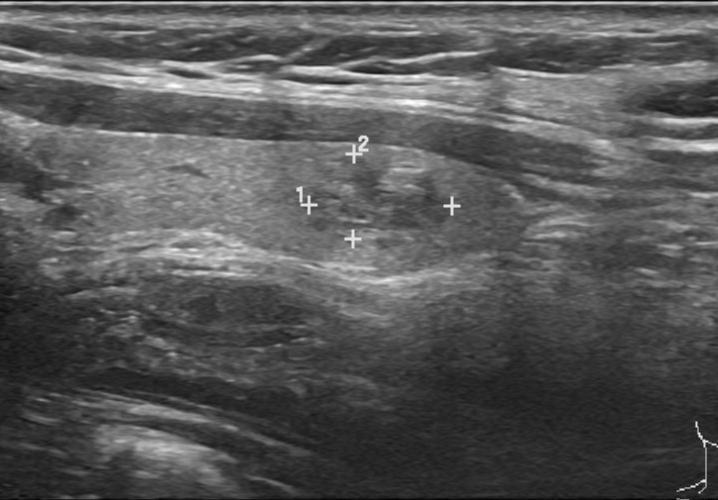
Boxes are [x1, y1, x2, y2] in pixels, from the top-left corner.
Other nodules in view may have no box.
Ultrasound of the thyroid gland, two-dimensional grey-scale view.
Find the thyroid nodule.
The nodule is at [309, 153, 449, 230].
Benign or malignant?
Benign.